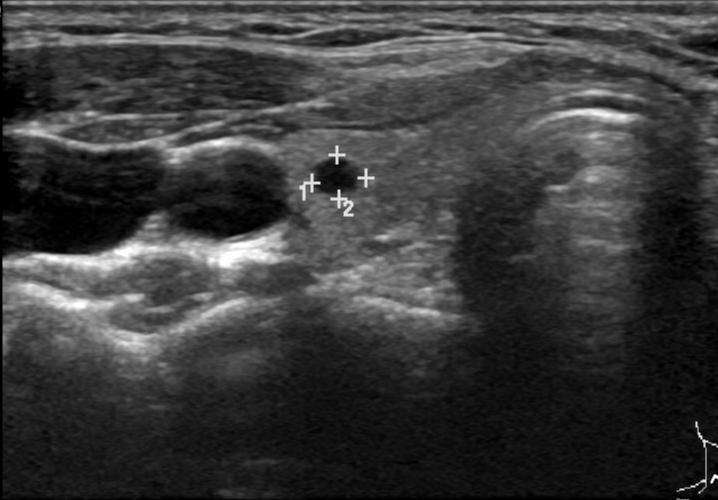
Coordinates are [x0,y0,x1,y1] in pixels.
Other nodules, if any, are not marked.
B-mode ultrasound of the thyroid.
A thyroid nodule is seen at [308,155,361,194]. Biopsy confirmed a benign nodule.